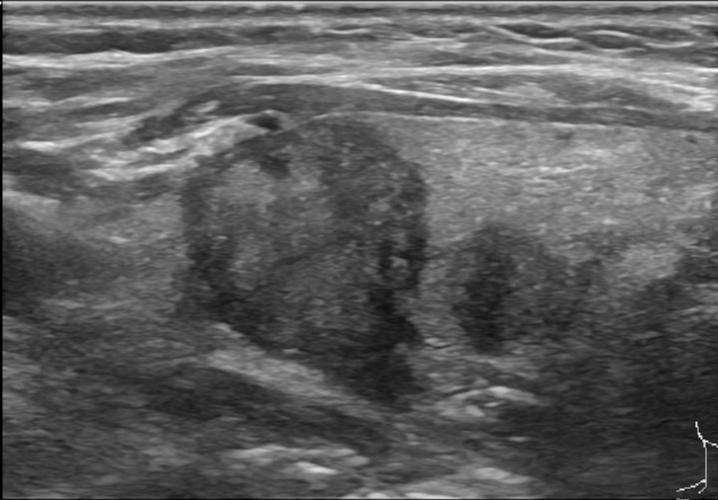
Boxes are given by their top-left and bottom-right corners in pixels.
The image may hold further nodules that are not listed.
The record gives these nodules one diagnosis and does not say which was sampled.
Grey-scale thyroid ultrasound image.
There are two marked nodules: (182,117) to (438,426); (451,206) to (592,356) (left to right). The diagnosis recorded for this image is malignant.